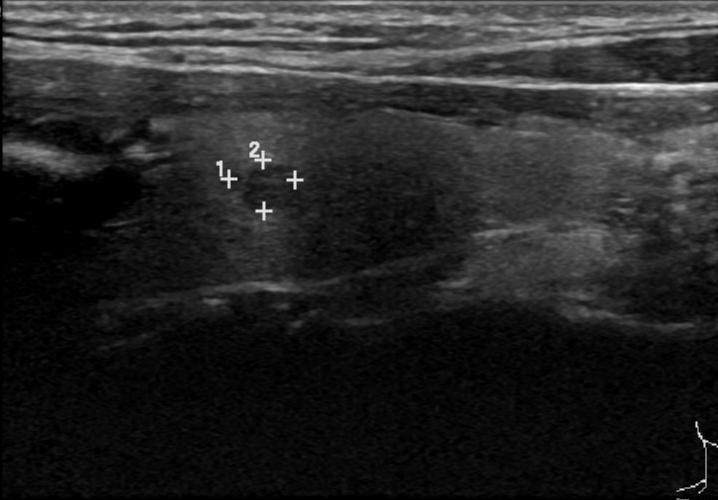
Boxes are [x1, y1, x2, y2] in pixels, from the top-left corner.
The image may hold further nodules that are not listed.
B-mode ultrasound of the thyroid.
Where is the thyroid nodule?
At [237, 163, 285, 202].
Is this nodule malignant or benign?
Benign.